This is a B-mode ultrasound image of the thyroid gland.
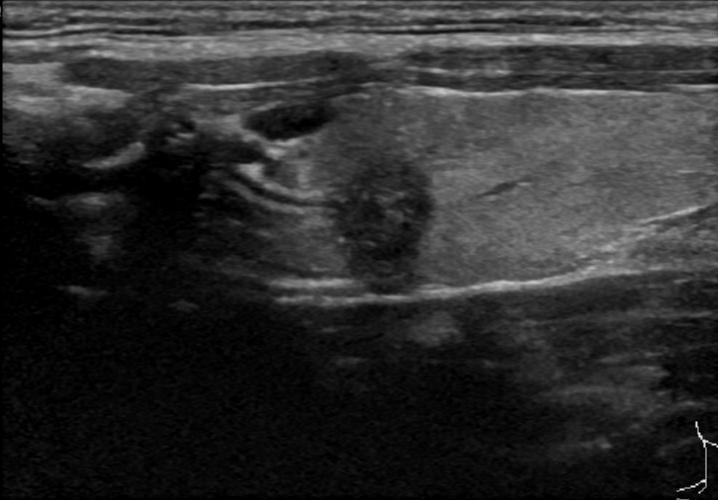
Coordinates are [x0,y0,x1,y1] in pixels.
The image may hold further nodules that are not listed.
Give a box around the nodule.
The nodule is at [315,140,436,294].
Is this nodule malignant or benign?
Malignant.